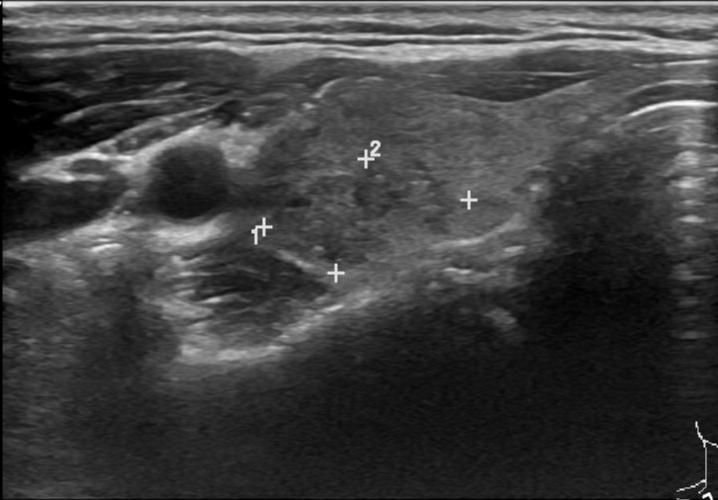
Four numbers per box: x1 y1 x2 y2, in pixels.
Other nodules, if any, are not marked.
Thyroid sonogram, B-mode.
Ultrasound: There is a thyroid nodule at (271 164 454 259). Its width is about a quarter of the image's.
Biopsy: Benign.